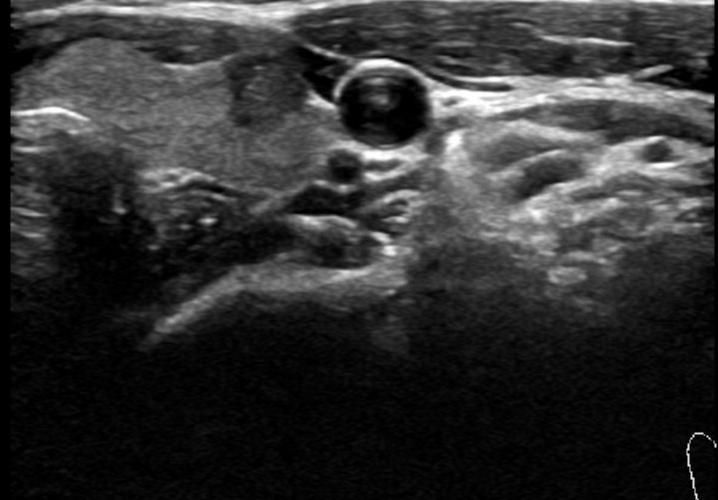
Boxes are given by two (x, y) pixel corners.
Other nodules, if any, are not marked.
Thyroid sonogram, B-mode.
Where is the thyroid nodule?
(211, 43)-(320, 138)
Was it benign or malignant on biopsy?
It was malignant on biopsy.